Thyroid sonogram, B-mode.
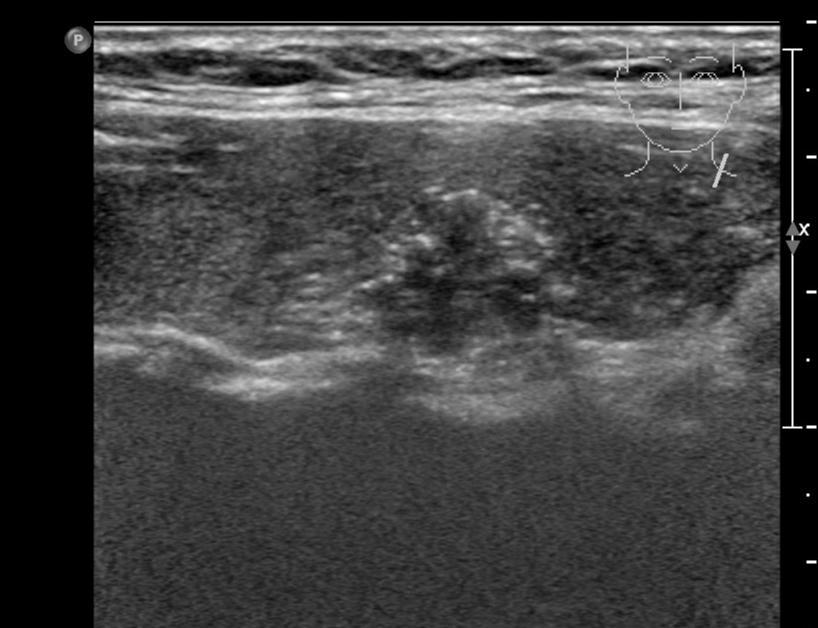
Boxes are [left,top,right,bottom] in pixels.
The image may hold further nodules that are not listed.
{"nodules": [{"box": [363,180,563,343]}], "biopsy": "malignant"}